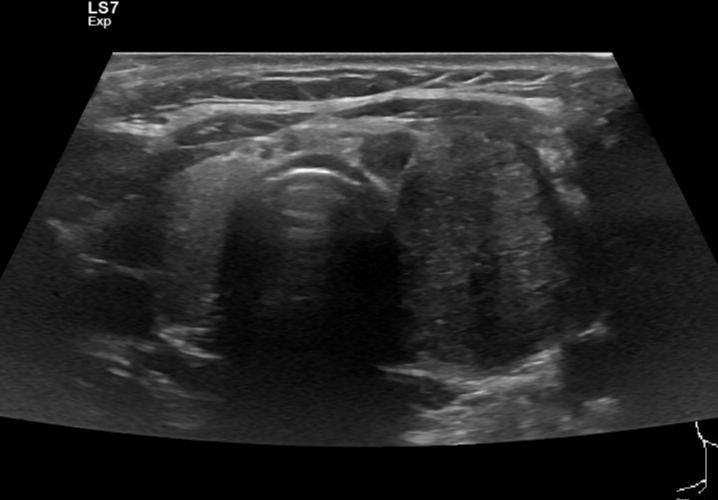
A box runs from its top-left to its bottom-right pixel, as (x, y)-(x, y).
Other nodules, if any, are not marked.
Still image from a thyroid ultrasound examination.
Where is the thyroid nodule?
(350, 123)-(433, 196)
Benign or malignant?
Biopsy showed a malignant nodule.